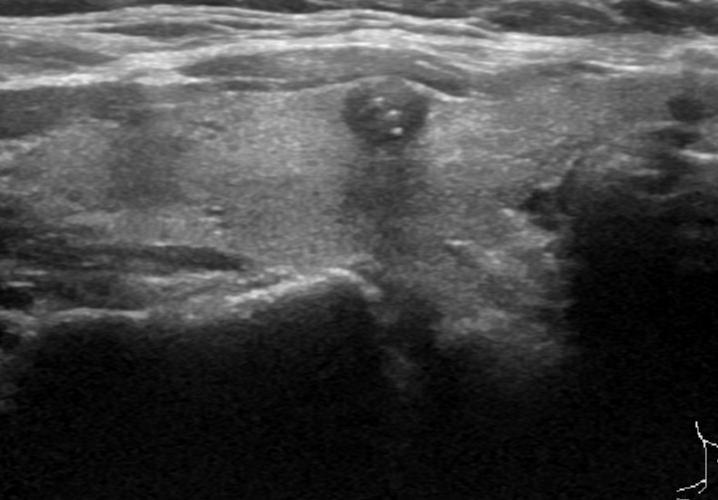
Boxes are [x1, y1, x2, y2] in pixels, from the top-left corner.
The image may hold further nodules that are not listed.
Thyroid sonogram, B-mode.
A malignant thyroid nodule, confirmed by biopsy, at [340, 70, 437, 148].